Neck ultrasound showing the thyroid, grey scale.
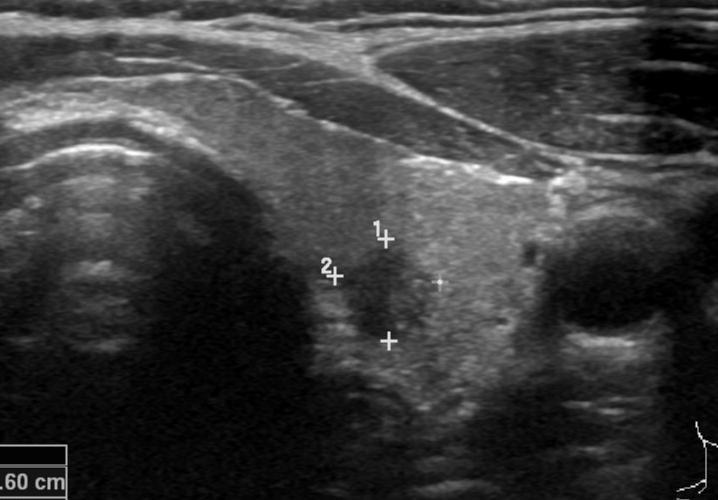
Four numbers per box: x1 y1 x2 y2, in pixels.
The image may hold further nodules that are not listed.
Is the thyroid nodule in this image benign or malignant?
It was malignant on biopsy.
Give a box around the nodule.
The nodule is at (345 247 426 339).